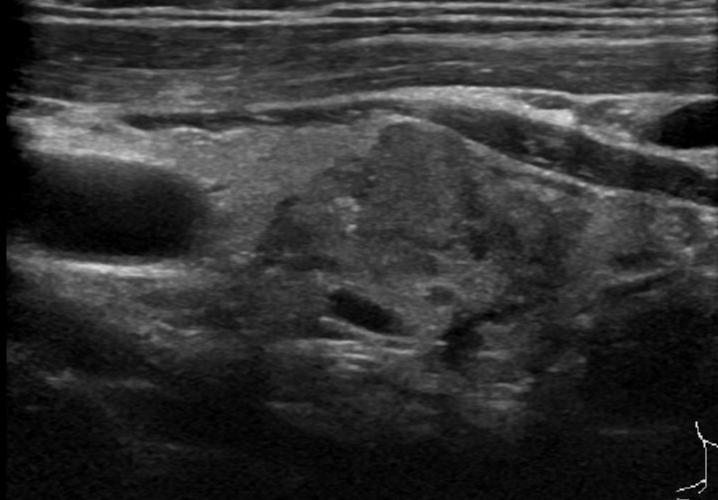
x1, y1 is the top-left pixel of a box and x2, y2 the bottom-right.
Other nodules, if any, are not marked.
Ultrasound of the thyroid gland, two-dimensional grey-scale view.
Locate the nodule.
(x1=245 y1=106 x2=582 y2=344)
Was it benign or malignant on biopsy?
Malignant.